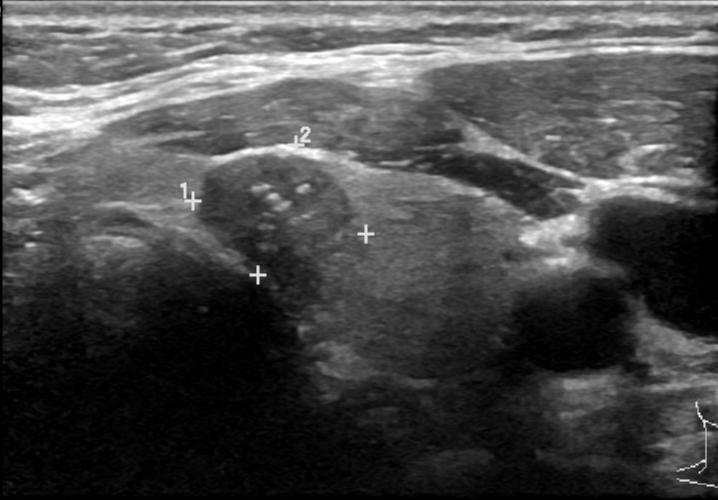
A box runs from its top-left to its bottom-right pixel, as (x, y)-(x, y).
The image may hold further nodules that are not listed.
Neck ultrasound showing the thyroid, grey scale.
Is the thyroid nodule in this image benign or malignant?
Malignant on biopsy.
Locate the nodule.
The nodule is at (199, 146)-(358, 261).